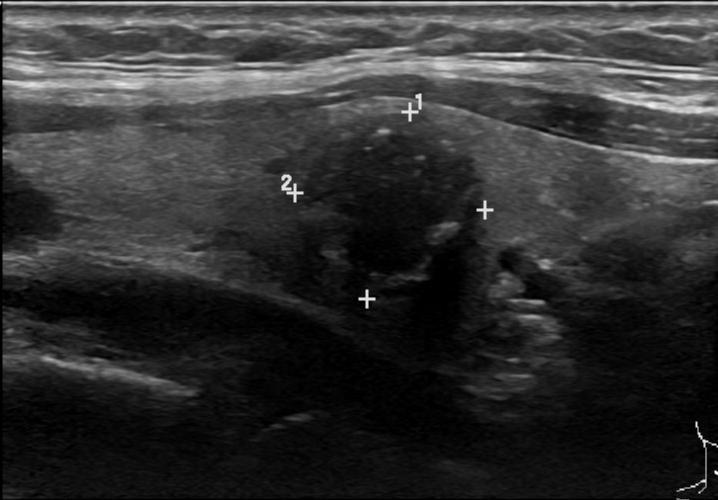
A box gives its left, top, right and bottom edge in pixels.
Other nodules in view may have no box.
B-mode thyroid ultrasound.
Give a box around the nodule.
At [298, 111, 484, 288].
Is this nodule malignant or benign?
Biopsy showed a malignant nodule.